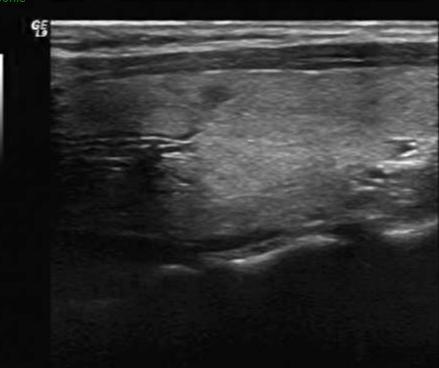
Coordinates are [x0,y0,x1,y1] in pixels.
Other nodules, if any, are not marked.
B-mode ultrasound of the thyroid.
Biopsy-proven benign nodule at [189,79,243,114].